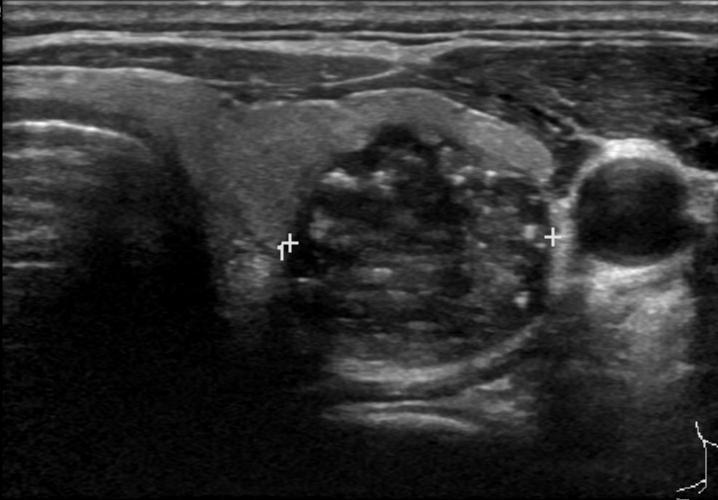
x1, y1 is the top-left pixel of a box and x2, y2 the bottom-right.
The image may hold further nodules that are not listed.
Neck ultrasound showing the thyroid, grey scale.
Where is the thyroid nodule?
At (x1=279 y1=118 x2=553 y2=377).
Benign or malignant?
Biopsy showed a malignant nodule.